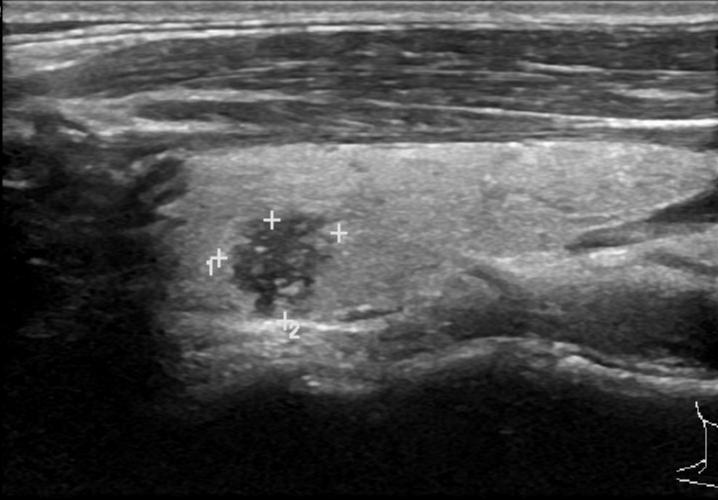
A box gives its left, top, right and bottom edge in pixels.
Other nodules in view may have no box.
Ultrasound of the thyroid gland, two-dimensional grey-scale view.
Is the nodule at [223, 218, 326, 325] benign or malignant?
It was malignant on biopsy.